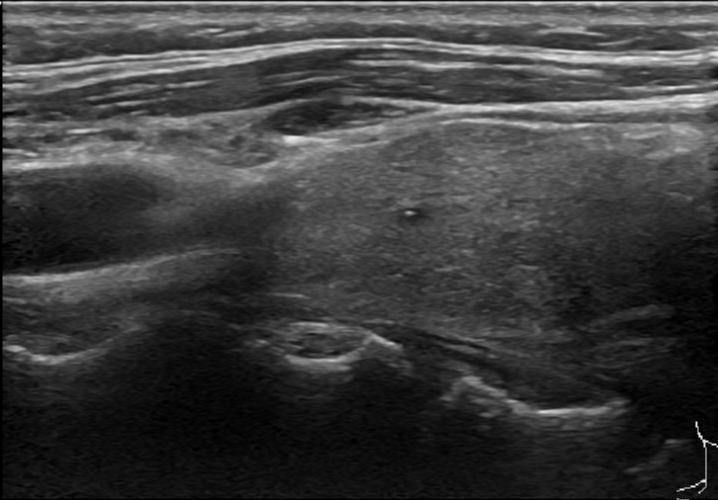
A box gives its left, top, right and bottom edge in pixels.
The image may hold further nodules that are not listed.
Grey-scale thyroid ultrasound image.
A nodule lies at [396, 202, 437, 227]. Its width is under a tenth of the image's. Biopsy confirmed a benign nodule.